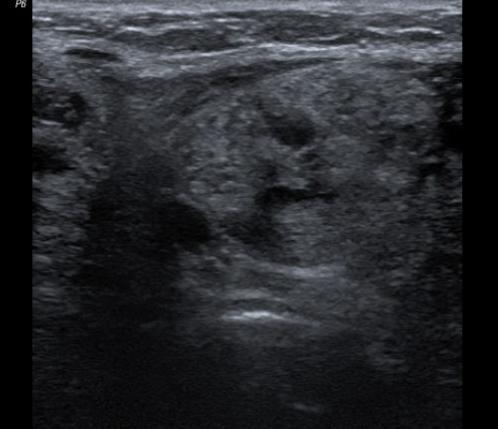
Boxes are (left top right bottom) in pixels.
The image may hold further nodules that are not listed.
B-mode ultrasound of the thyroid.
Biopsy-proven benign nodule at (151 57 457 288). It spans about three fifths of the image width.